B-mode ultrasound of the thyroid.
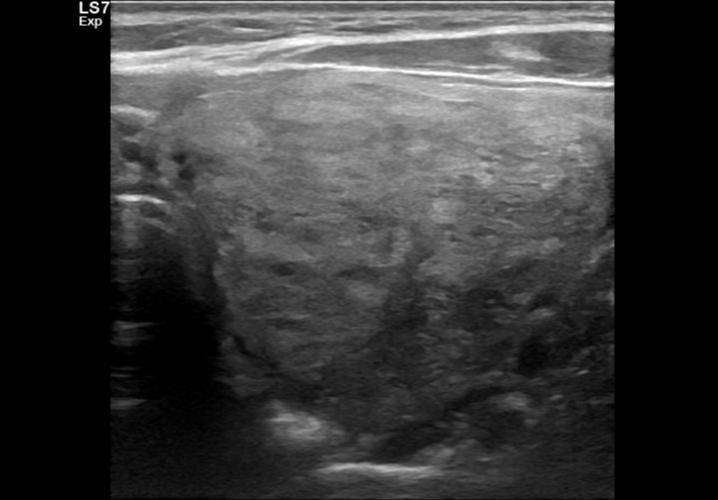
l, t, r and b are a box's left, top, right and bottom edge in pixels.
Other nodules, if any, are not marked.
Benign nodule (biopsy-confirmed): (l=143, t=64, r=608, b=441).